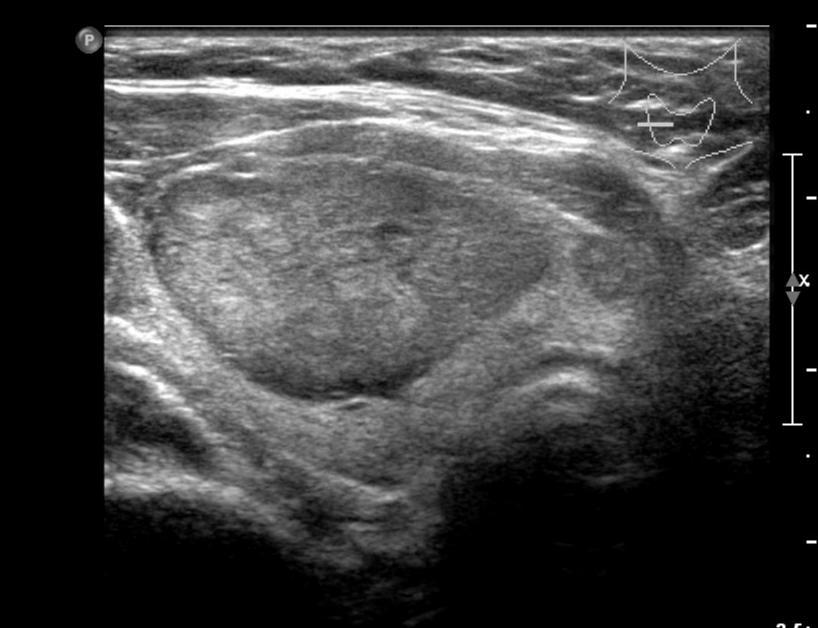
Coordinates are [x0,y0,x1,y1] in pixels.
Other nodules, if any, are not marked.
Neck ultrasound showing the thyroid, grey scale.
A thyroid nodule is seen at [137,156,570,410]. Its width is about half of the image's. Biopsy result: benign.